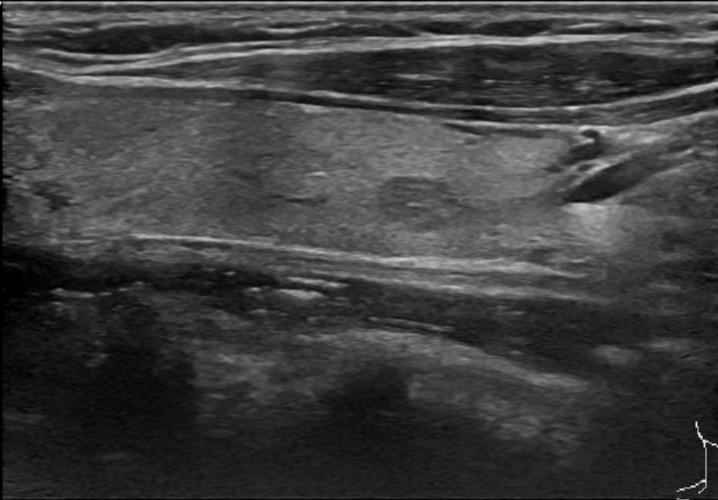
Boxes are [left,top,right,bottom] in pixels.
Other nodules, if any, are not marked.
This is a B-mode ultrasound image of the thyroid gland.
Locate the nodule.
The nodule is at [372,168,473,232].
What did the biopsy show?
Benign.